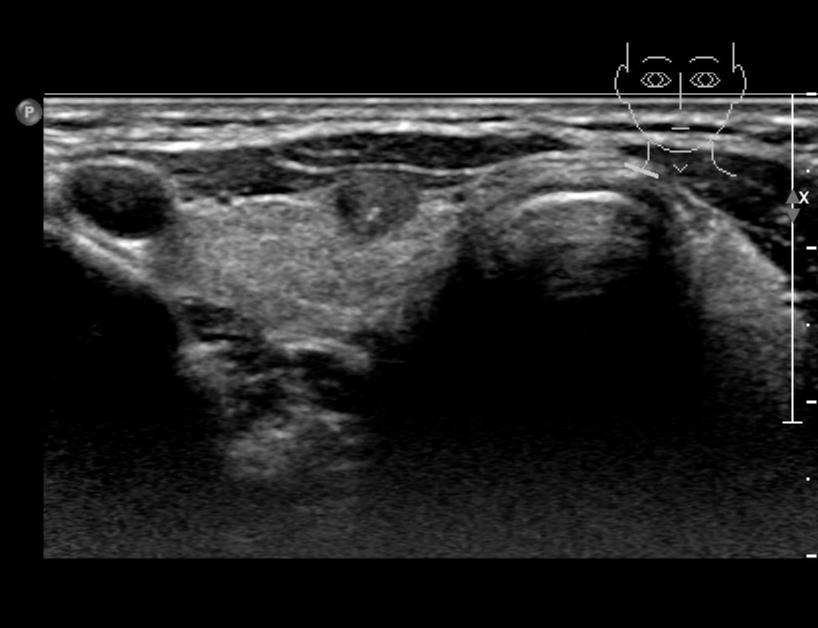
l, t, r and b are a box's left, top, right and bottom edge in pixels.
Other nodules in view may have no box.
Neck ultrasound showing the thyroid, grey scale.
Ultrasound: There is a thyroid nodule at (l=326, t=161, r=424, b=241).
Biopsy: Malignant nodule.